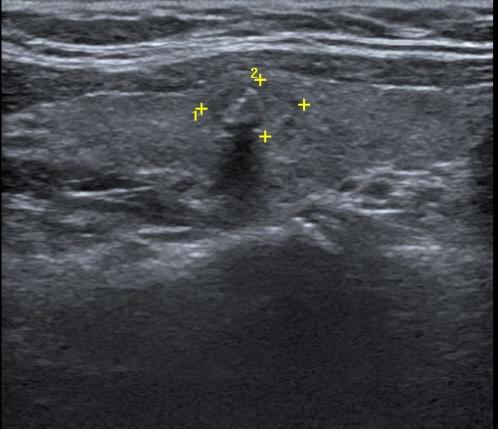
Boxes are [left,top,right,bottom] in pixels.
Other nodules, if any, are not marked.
Grey-scale thyroid ultrasound image.
A nodule lies at [203,79,304,137]. It was benign on biopsy.